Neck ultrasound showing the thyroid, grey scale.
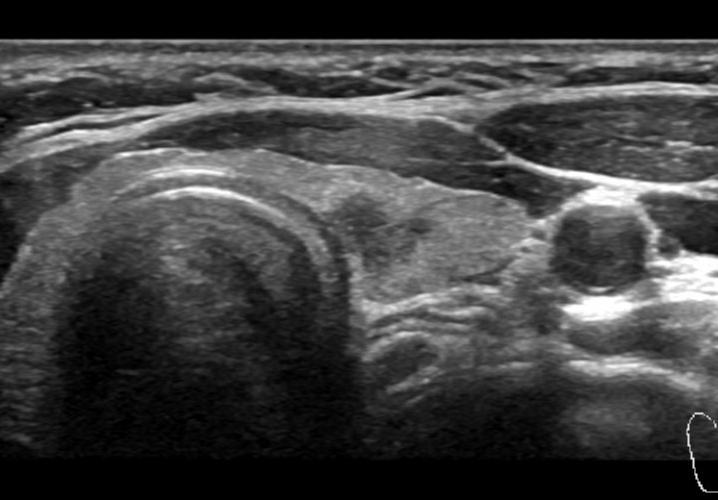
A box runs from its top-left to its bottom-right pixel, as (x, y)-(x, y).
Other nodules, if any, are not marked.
Biopsy result: malignant
Nodule: (333, 191)-(441, 271)